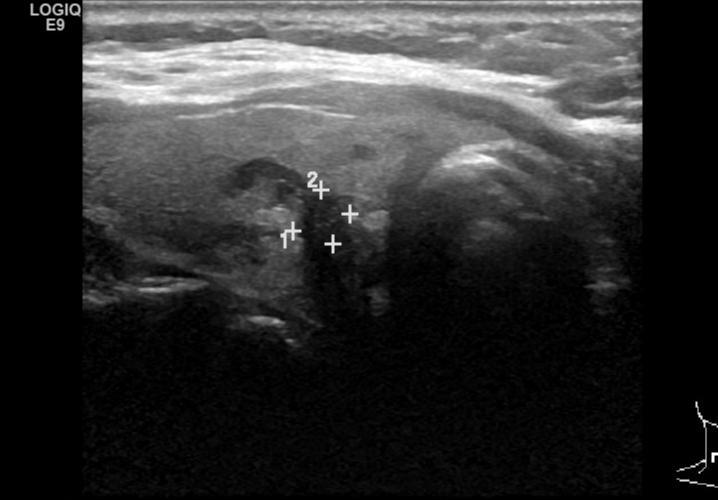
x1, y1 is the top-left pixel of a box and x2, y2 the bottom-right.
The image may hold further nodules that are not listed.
Ultrasound of the thyroid gland, two-dimensional grey-scale view.
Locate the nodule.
(x1=299 y1=188 x2=344 y2=244)
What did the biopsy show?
Biopsy showed a malignant nodule.